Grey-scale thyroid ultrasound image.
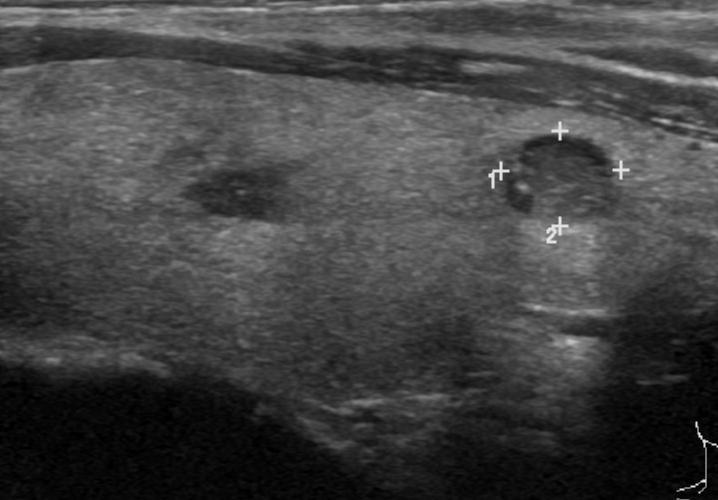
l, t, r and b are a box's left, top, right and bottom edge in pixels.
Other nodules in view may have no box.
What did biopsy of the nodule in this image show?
It was malignant on biopsy.
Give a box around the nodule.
(l=496, t=129, r=622, b=231)